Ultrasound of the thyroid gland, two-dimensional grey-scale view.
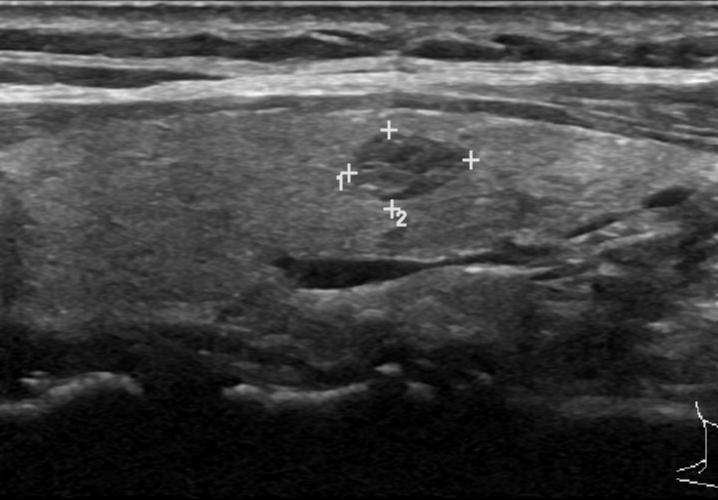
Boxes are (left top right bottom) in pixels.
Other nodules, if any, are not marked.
FINDINGS
There is a thyroid nodule at (347 137 474 205).
BIOPSY
Benign nodule.